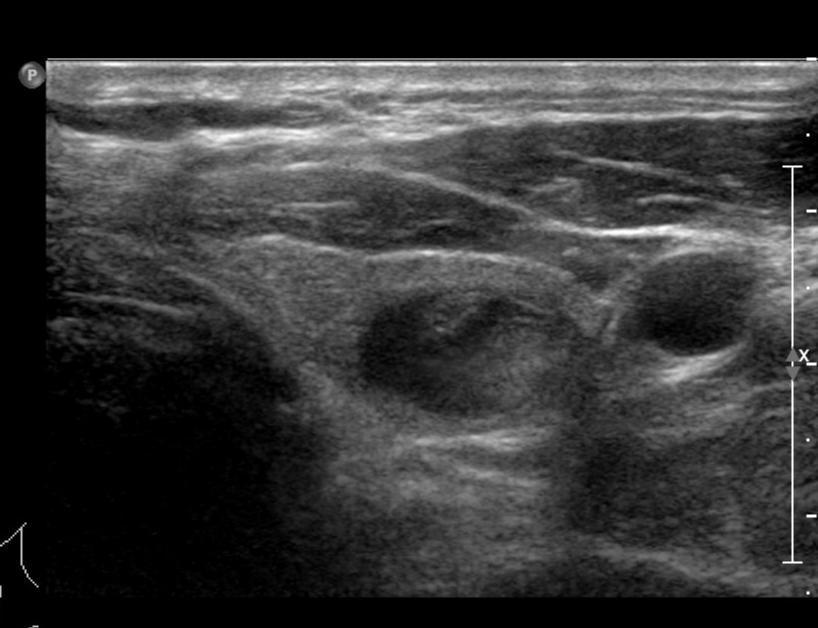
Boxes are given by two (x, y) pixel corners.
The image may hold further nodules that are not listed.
Grey-scale thyroid ultrasound image.
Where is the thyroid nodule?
At (334, 274)-(591, 433).
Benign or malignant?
It was malignant on biopsy.